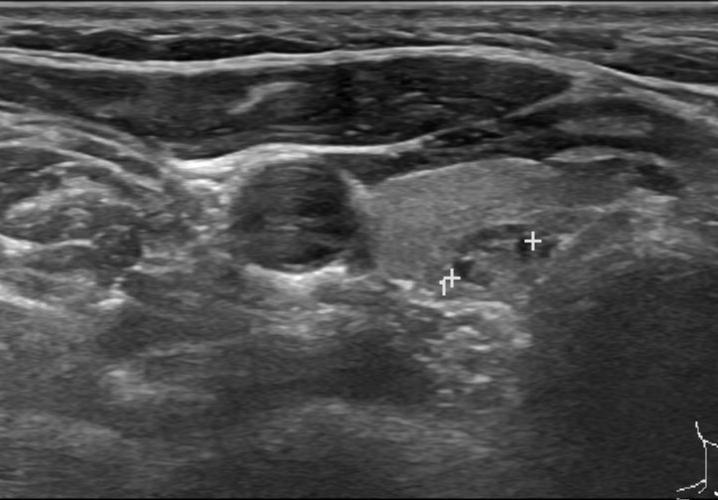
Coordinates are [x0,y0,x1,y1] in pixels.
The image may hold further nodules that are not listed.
B-mode thyroid ultrasound.
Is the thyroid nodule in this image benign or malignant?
Biopsy showed a benign nodule.
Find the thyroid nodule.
[459,224,530,276]